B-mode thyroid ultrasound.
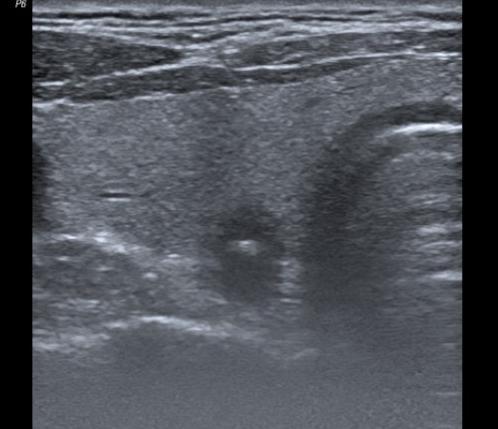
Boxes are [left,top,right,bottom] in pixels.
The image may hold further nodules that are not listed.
Nodule: [202,198,294,294]
Biopsy result: malignant